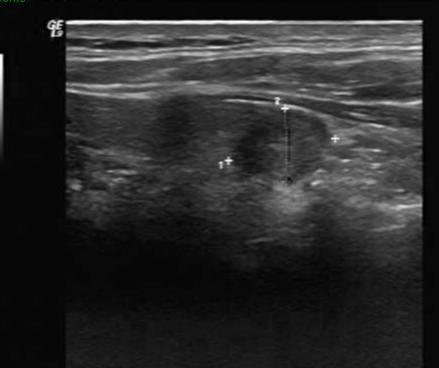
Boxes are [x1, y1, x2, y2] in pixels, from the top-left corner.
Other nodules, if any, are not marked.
Thyroid sonogram, B-mode.
{"nodules": [{"box": [234, 101, 330, 187]}], "biopsy": "malignant"}